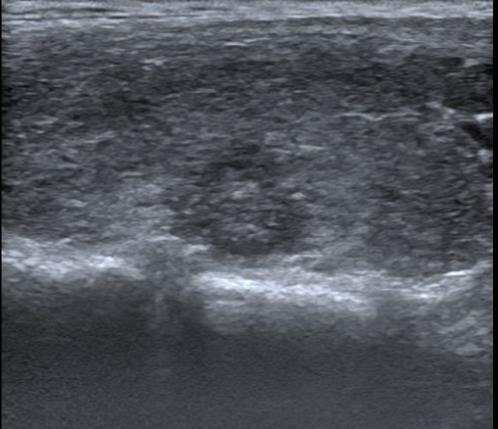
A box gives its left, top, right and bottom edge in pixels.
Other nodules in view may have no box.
Still image from a thyroid ultrasound examination.
A malignant thyroid nodule, confirmed by biopsy, at [160, 137, 318, 262].